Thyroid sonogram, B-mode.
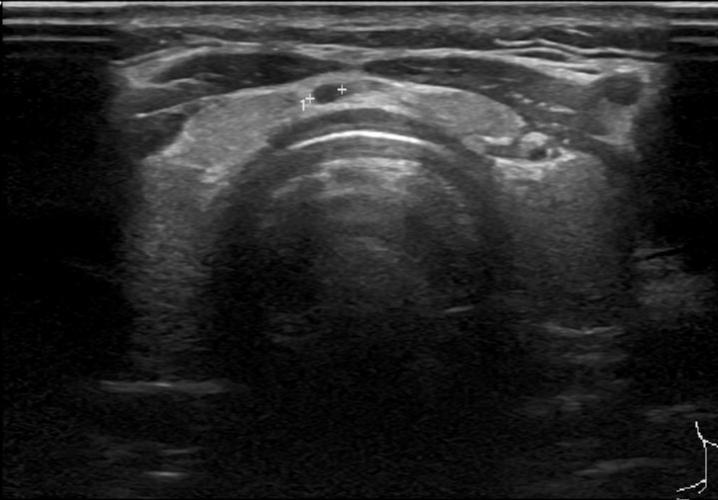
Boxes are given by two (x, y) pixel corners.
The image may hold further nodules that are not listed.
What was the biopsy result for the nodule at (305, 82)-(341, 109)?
Benign on biopsy.